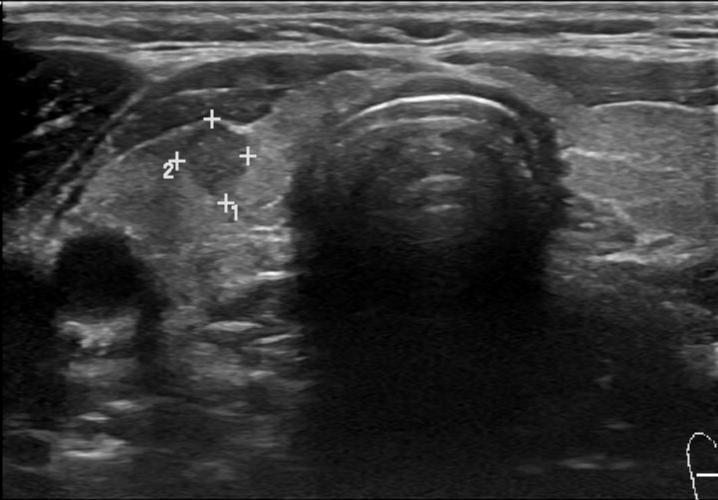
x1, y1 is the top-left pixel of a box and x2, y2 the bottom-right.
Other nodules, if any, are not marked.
Ultrasound of the thyroid gland, two-dimensional grey-scale view.
Malignant nodule (biopsy-confirmed): (x1=184 y1=122 x2=244 y2=195).